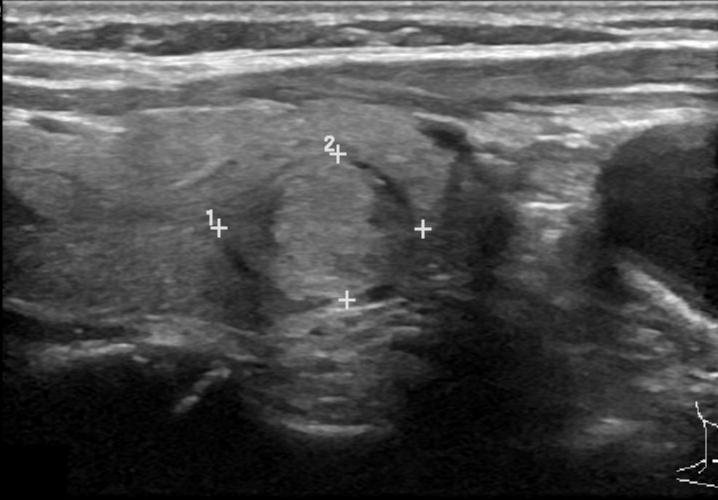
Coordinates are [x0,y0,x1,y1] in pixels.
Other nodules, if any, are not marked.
This is a B-mode ultrasound image of the thyroid gland.
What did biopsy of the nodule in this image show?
Benign on biopsy.
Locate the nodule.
At [215,154,417,301].